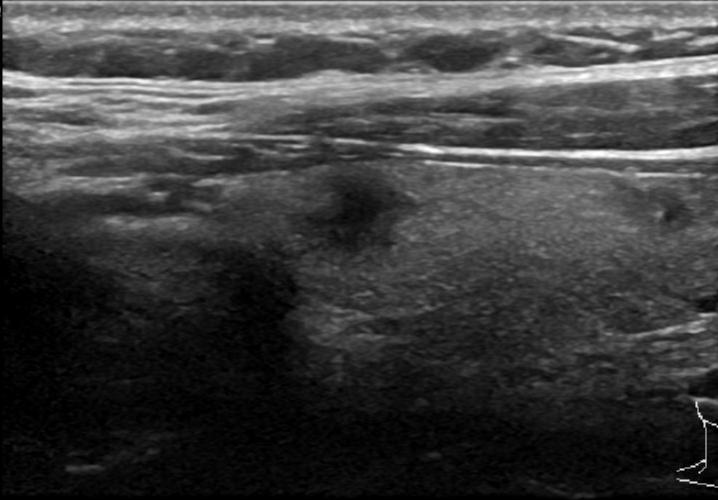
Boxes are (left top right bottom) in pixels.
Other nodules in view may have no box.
Grey-scale thyroid ultrasound image.
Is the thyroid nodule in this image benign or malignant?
Biopsy showed a malignant nodule.
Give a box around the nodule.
(288 160 422 266)